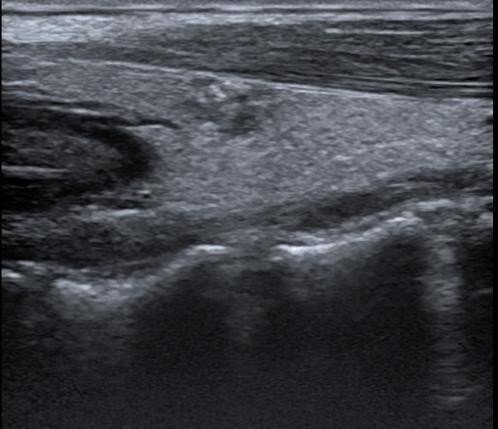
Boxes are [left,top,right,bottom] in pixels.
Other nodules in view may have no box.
This is a B-mode ultrasound image of the thyroid gland.
A thyroid nodule occupies [182,76,283,136]. Biopsy showed it to be malignant.